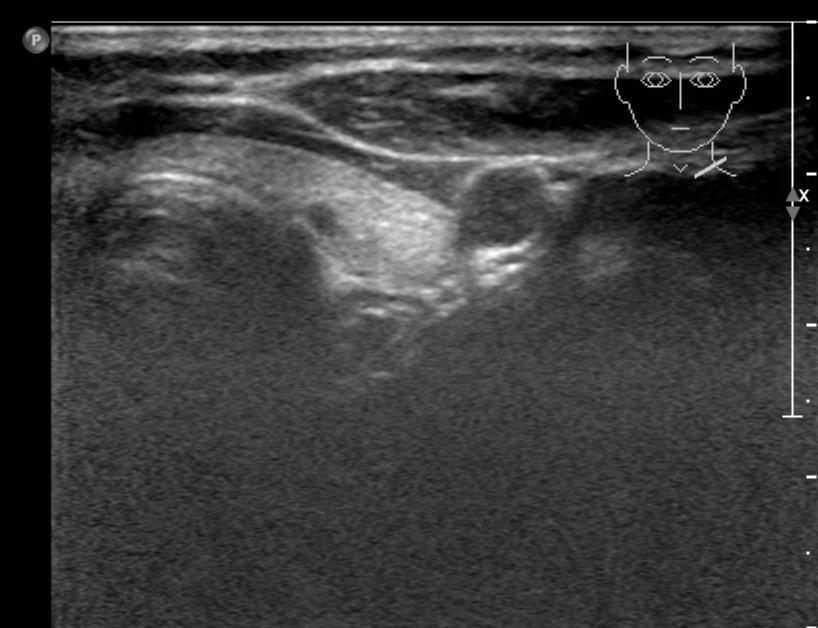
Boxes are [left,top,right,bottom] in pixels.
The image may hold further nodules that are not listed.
B-mode thyroid ultrasound.
FINDINGS
A nodule lies at [297,189,350,250]. It spans less than a tenth of the image width.
BIOPSY
Benign.